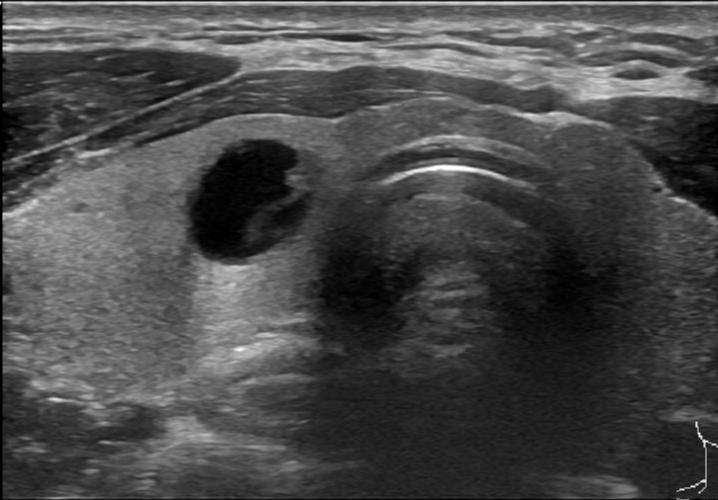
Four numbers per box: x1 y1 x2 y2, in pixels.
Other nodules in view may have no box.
Grey-scale thyroid ultrasound image.
Findings: The nodule is at (184 123 323 278). It spans about a fifth of the image width.
Pathology: Benign.